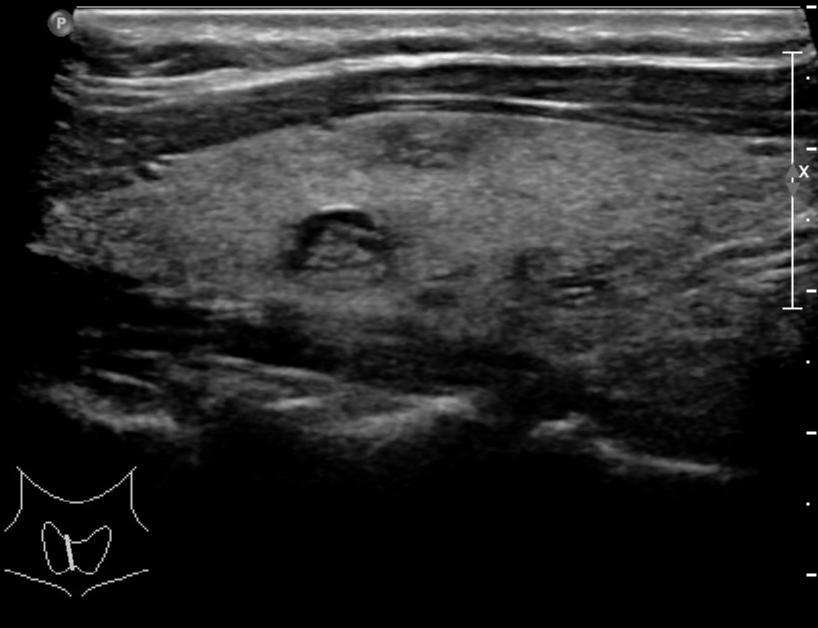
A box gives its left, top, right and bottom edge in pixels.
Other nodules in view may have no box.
Neck ultrasound showing the thyroid, grey scale.
Nodule: [279, 197, 409, 284]
Biopsy result: benign